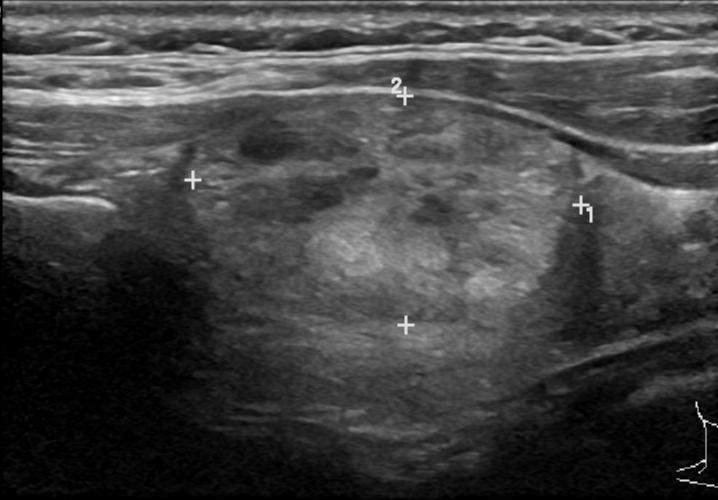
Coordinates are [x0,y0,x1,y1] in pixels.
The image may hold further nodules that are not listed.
This is a B-mode ultrasound image of the thyroid gland.
nodule box: [187,93,582,328]
biopsy: benign